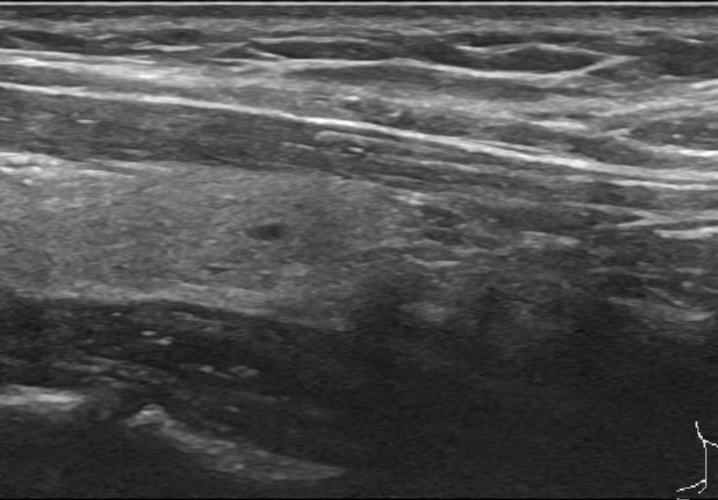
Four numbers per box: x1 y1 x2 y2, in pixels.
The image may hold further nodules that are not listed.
B-mode thyroid ultrasound.
Findings: A nodule lies at (235 210 291 246).
Pathology: Benign nodule.